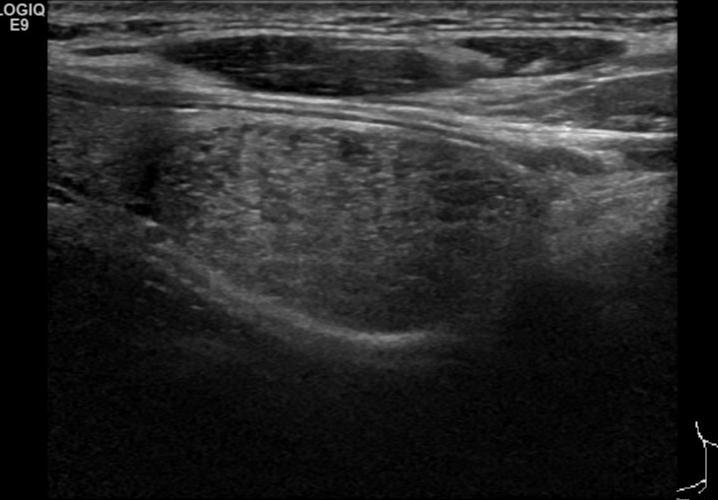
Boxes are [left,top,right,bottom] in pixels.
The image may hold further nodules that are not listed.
Grey-scale thyroid ultrasound image.
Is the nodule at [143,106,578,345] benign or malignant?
Benign.